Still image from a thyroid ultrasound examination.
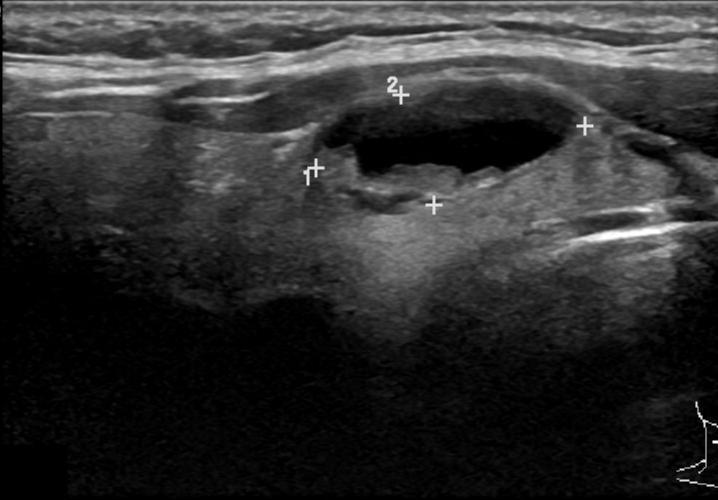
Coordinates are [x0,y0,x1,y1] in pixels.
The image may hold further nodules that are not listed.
A nodule lies at [313,81,586,203]. The biopsy-confirmed diagnosis is malignant.